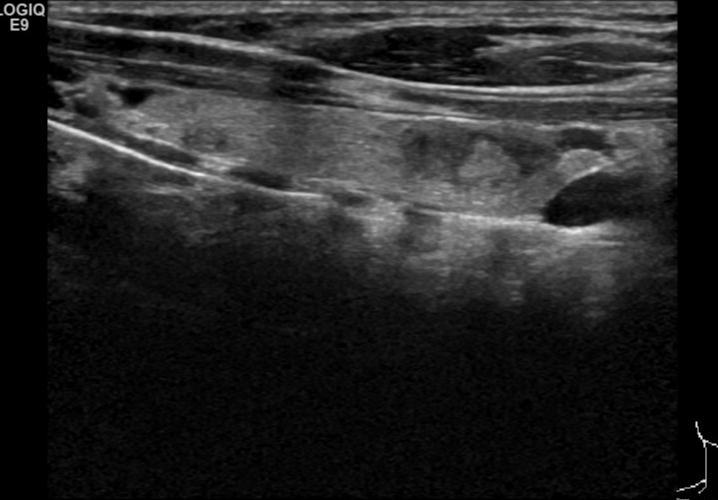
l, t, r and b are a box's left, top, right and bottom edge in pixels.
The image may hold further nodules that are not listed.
B-mode thyroid ultrasound.
At (l=400, t=116, r=555, b=198) there is a thyroid nodule that proved benign on biopsy.